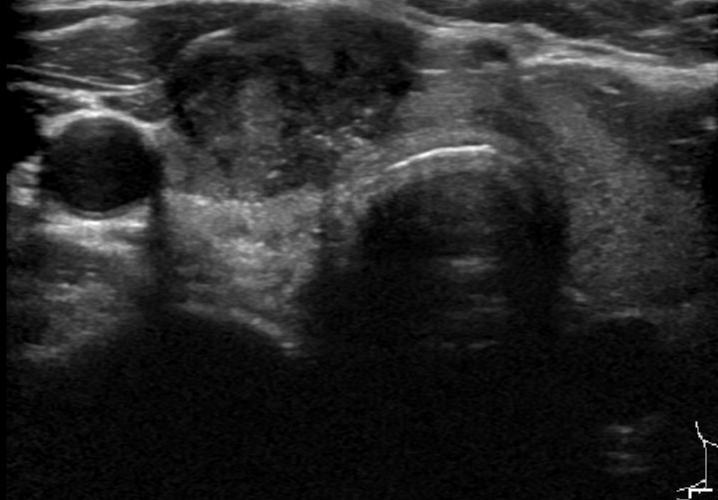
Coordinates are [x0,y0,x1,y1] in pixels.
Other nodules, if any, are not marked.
B-mode thyroid ultrasound.
Location: [166,10,429,200]
Pathology: malignant